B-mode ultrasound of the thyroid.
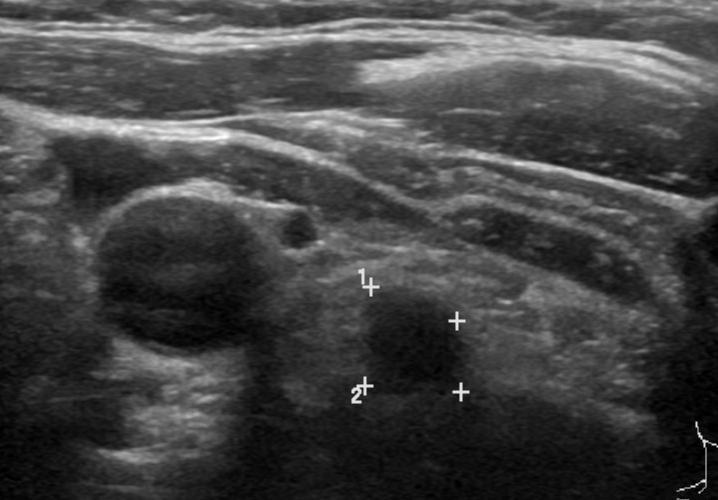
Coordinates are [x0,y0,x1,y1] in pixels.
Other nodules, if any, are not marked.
{"nodules": [{"box": [349,288,462,387]}], "biopsy": "malignant"}